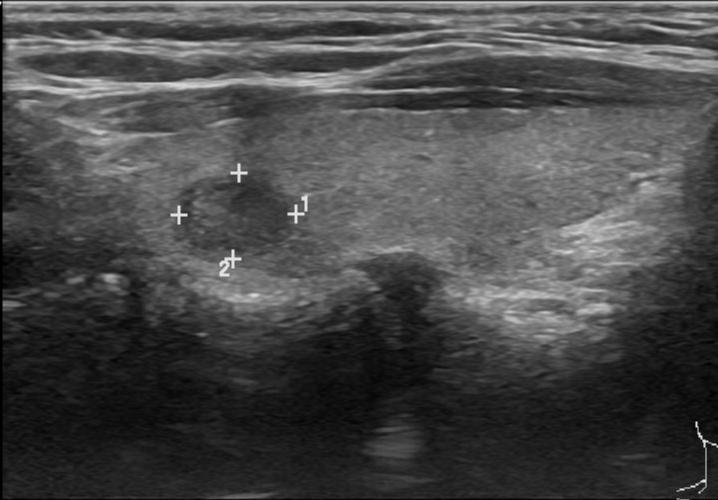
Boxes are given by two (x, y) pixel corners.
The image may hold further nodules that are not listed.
This is a B-mode ultrasound image of the thyroid gland.
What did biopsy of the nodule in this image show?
Biopsy showed a malignant nodule.
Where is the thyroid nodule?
(183, 172)-(297, 252)